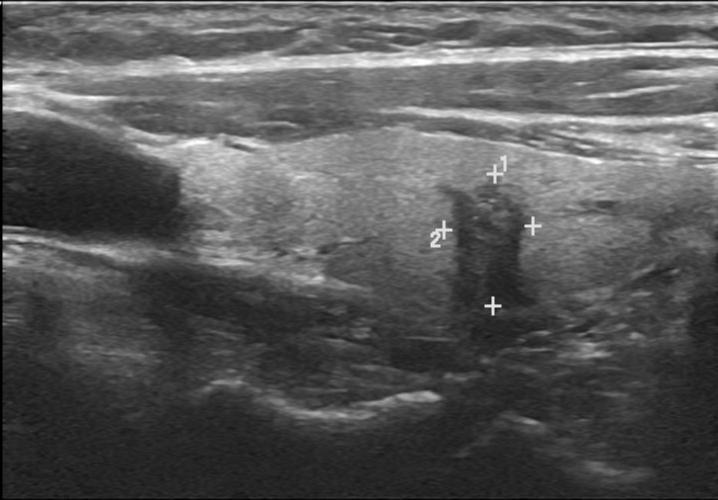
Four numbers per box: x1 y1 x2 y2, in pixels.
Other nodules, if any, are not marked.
This is a B-mode ultrasound image of the thyroid gland.
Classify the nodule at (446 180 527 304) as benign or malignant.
Malignant on biopsy.